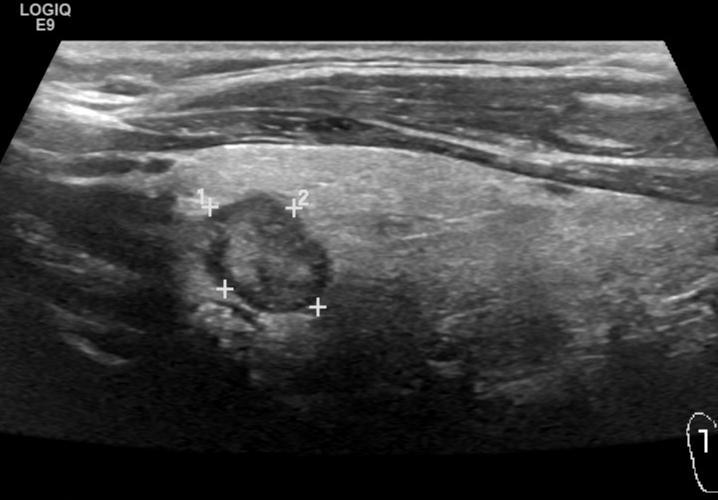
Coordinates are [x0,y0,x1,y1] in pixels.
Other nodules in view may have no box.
Neck ultrasound showing the thyroid, grey scale.
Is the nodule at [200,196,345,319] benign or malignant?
Biopsy showed a malignant nodule.